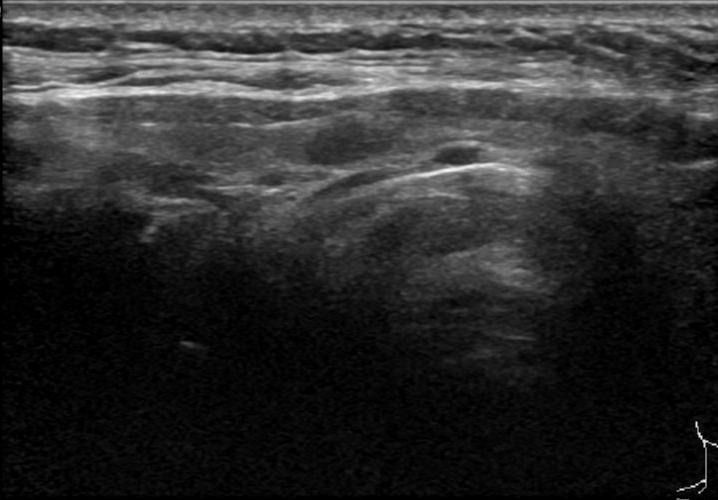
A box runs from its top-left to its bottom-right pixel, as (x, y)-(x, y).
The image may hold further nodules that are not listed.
B-mode ultrasound of the thyroid.
Ultrasound: A nodule lies at (299, 110)-(410, 178). It spans about a sixth of the image width.
Biopsy: Benign nodule.